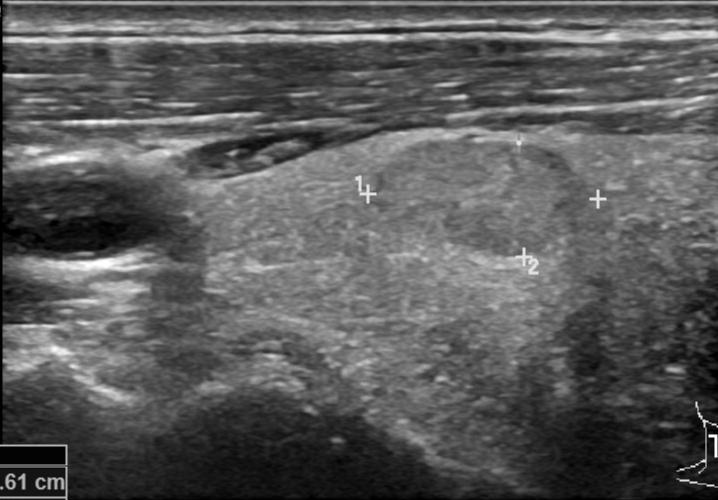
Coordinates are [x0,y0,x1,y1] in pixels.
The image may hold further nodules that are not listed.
B-mode ultrasound of the thyroid.
Nodule: [373,133,589,260]
Biopsy result: benign